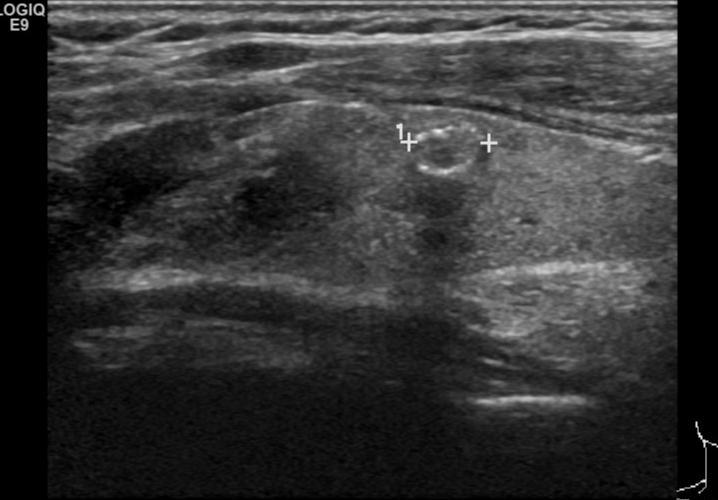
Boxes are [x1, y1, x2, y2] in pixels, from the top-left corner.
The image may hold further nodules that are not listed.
Neck ultrasound showing the thyroid, grey scale.
FINDINGS
A thyroid nodule occupies [409, 123, 487, 179].
BIOPSY
Malignant.